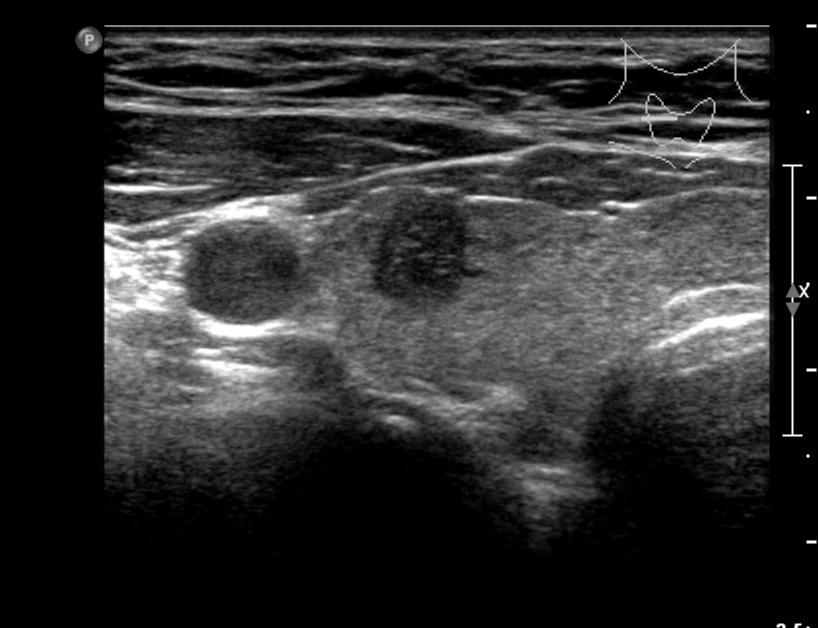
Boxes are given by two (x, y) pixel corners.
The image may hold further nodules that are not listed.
Neck ultrasound showing the thyroid, grey scale.
Thyroid nodule at (362, 179)-(478, 319). Its width is about an eighth of the image's. Malignant on biopsy.